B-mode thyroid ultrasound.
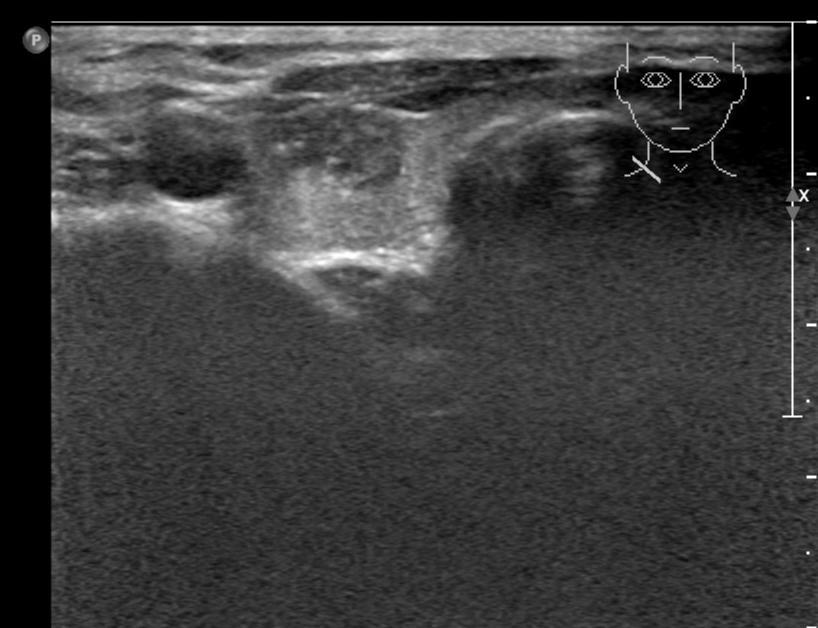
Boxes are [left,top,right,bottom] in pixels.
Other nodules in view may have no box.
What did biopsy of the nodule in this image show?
It was malignant on biopsy.
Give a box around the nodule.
[256,97,415,192]